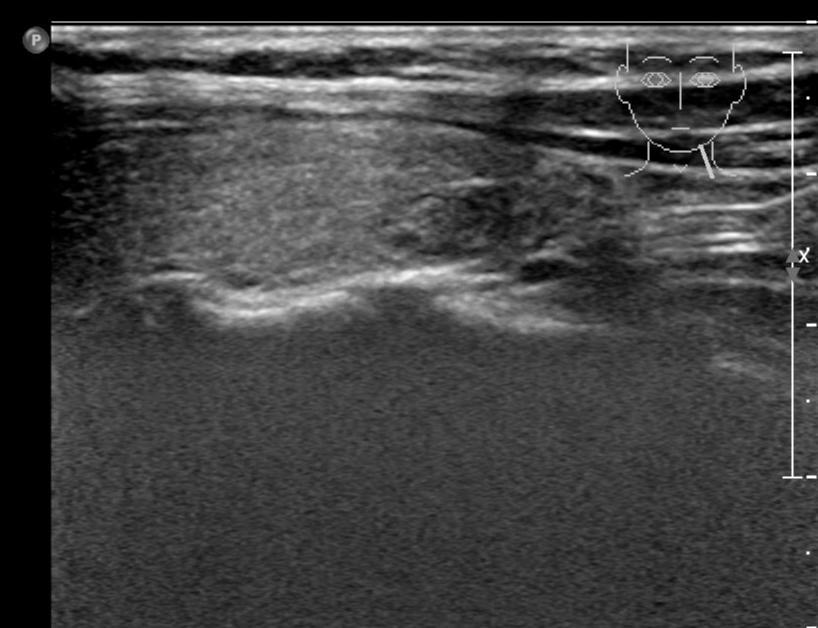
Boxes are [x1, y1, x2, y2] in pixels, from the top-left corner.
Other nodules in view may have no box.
Ultrasound of the thyroid gland, two-dimensional grey-scale view.
Benign nodule (biopsy-confirmed): [364, 164, 539, 265]. It spans about a fifth of the image width.